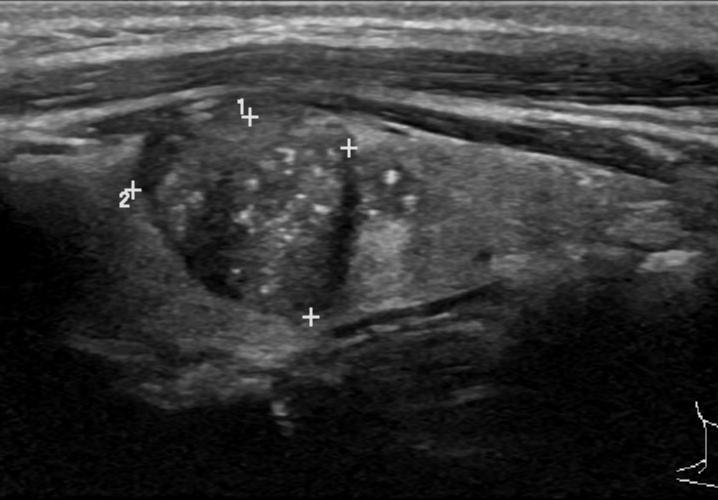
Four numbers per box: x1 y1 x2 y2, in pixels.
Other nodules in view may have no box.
B-mode ultrasound of the thyroid.
A thyroid nodule is seen at (135 102 365 311). Malignant on biopsy.